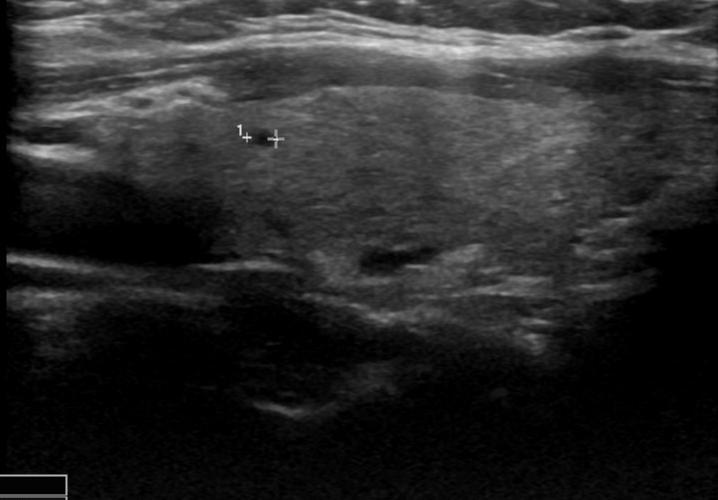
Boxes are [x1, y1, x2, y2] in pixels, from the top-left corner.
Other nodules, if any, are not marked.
B-mode thyroid ultrasound.
Biopsy-proven benign nodule at [251, 121, 272, 150].